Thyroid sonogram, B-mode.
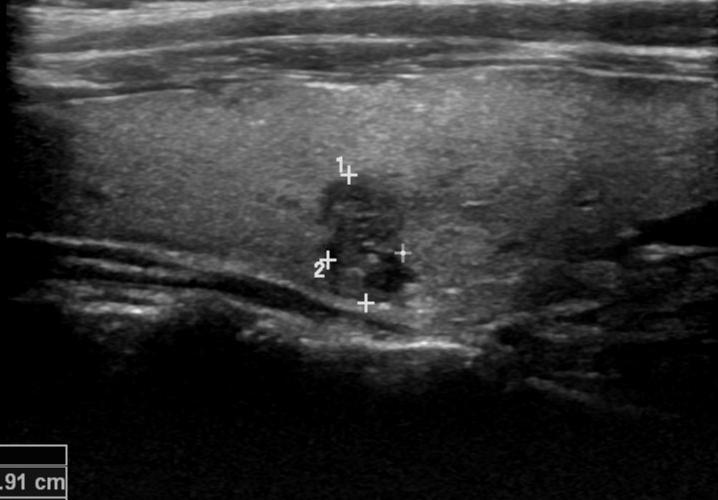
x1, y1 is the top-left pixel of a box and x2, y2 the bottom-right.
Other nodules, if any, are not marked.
A nodule lies at (x1=312 y1=174 x2=414 y2=303). The biopsy-confirmed diagnosis is malignant.